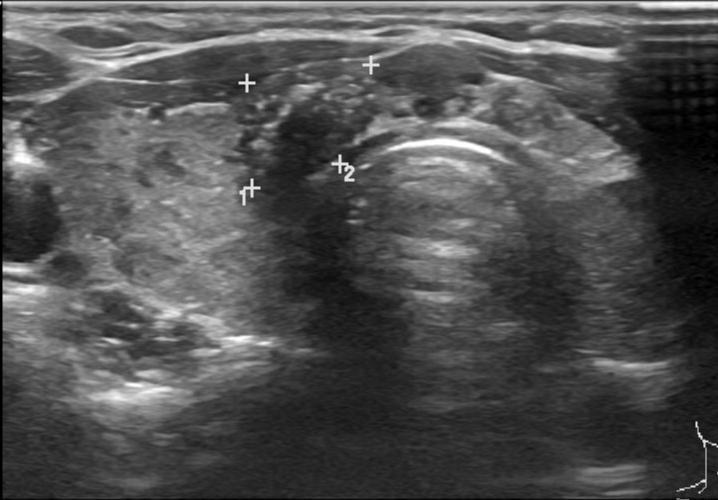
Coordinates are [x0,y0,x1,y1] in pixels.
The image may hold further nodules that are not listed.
Grey-scale thyroid ultrasound image.
Location: [367,41,491,123]
Pathology: malignant